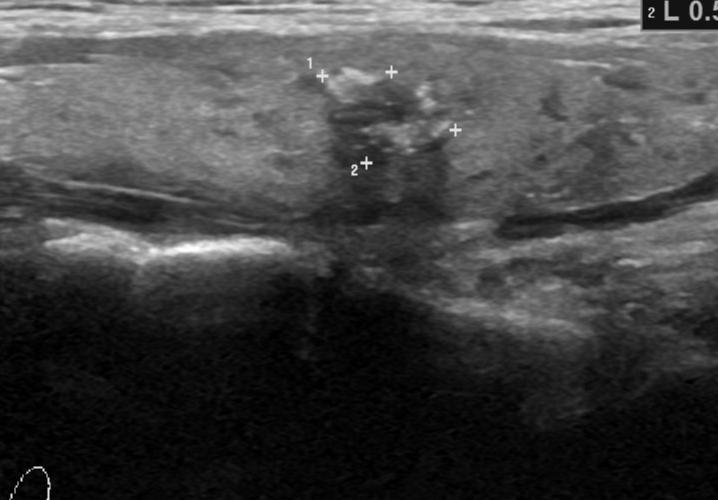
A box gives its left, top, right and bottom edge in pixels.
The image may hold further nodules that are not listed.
B-mode thyroid ultrasound.
A malignant thyroid nodule, confirmed by biopsy, at [313, 59, 446, 162].